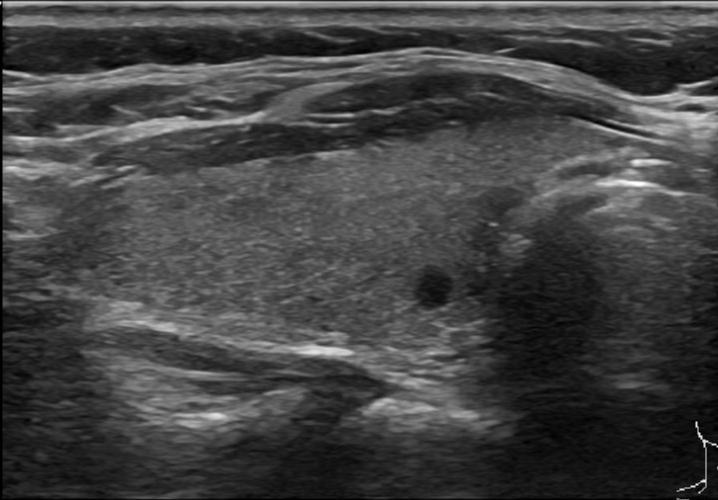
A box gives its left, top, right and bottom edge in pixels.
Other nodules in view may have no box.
Still image from a thyroid ultrasound examination.
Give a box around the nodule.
The nodule is at [411, 257, 456, 327].
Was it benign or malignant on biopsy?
Biopsy showed a benign nodule.